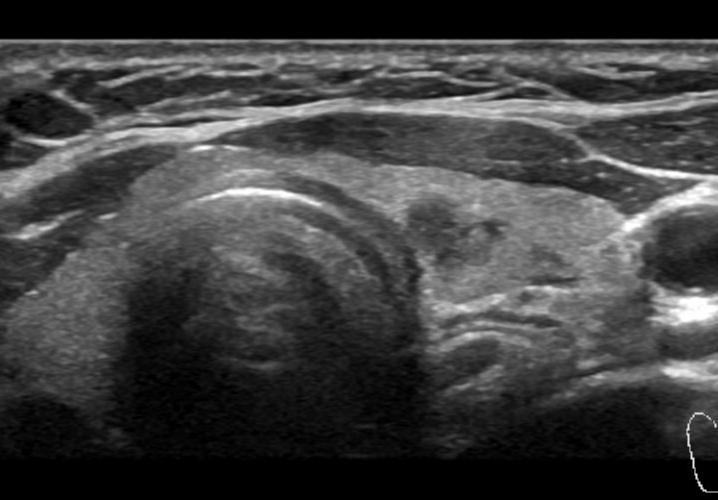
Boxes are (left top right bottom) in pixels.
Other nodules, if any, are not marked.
Neck ultrasound showing the thyroid, grey scale.
nodule box: (393 175 502 278)
biopsy: malignant